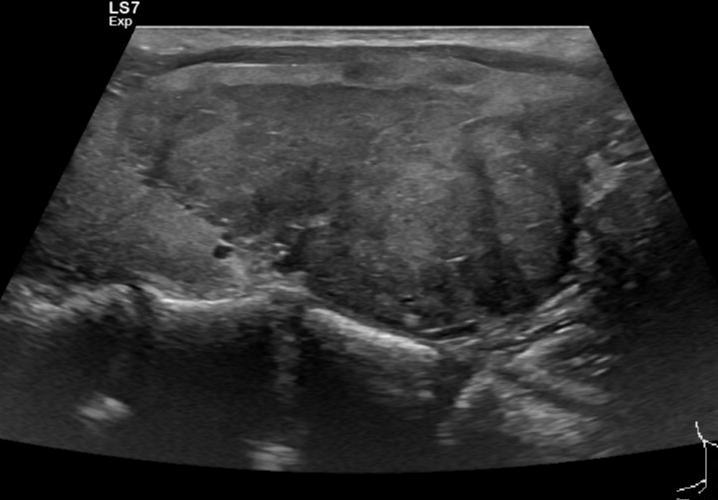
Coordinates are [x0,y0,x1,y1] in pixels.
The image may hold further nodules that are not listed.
Grey-scale thyroid ultrasound image.
A thyroid nodule is seen at [129,47,606,335]. Biopsy result: benign.